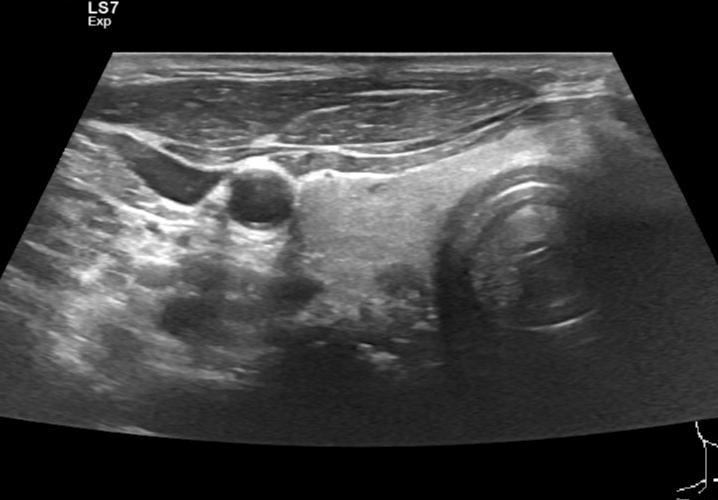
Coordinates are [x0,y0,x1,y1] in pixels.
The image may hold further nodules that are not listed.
Thyroid sonogram, B-mode.
Pathology: benign
Location: [374,259,429,302]